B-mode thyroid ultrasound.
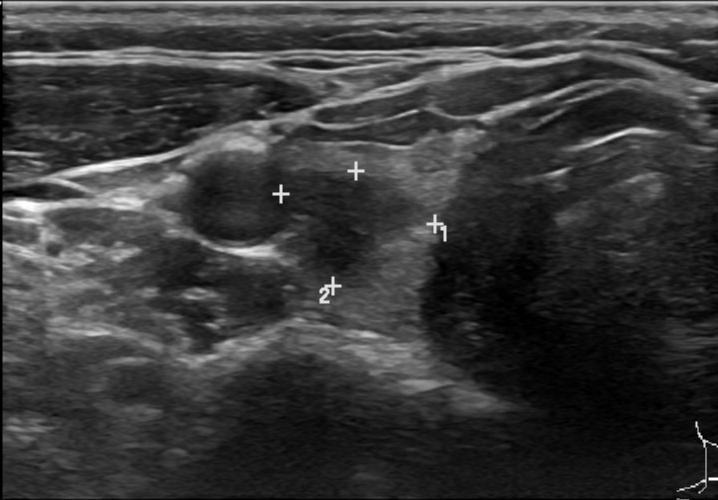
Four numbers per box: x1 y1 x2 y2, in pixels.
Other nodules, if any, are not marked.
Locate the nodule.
(282 163 421 277)
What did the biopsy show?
Biopsy showed a malignant nodule.